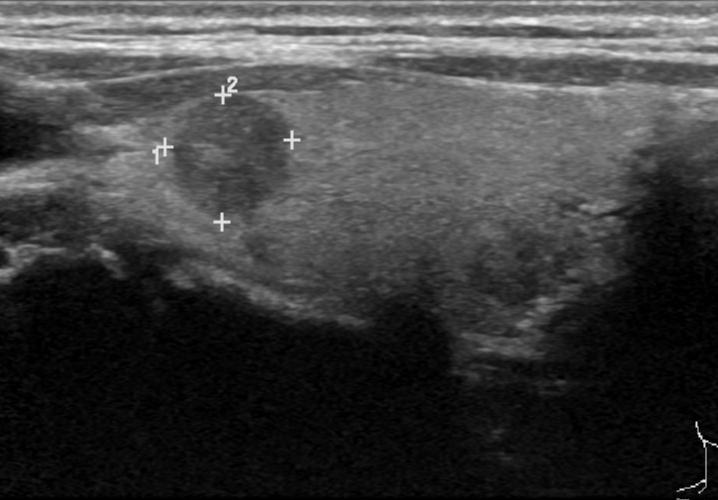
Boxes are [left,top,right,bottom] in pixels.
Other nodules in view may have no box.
Still image from a thyroid ultrasound examination.
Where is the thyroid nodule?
[165,93,292,214]
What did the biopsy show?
It was malignant on biopsy.